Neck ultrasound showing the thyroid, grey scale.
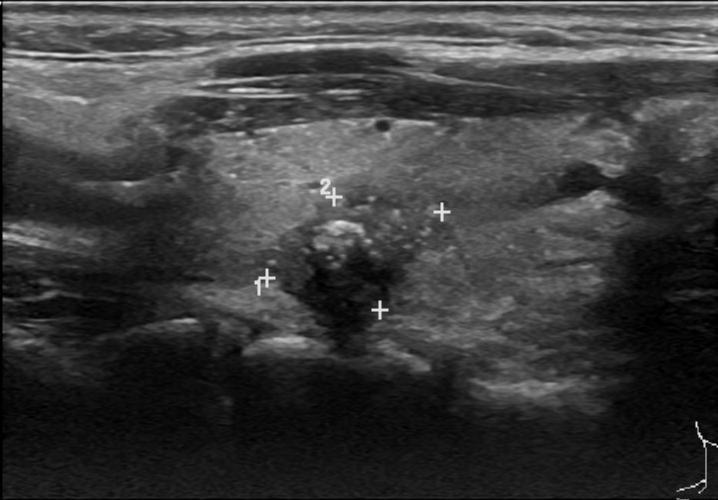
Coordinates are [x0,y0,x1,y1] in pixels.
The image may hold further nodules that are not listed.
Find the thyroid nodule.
[265,200,426,327]
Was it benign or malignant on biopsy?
It was malignant on biopsy.